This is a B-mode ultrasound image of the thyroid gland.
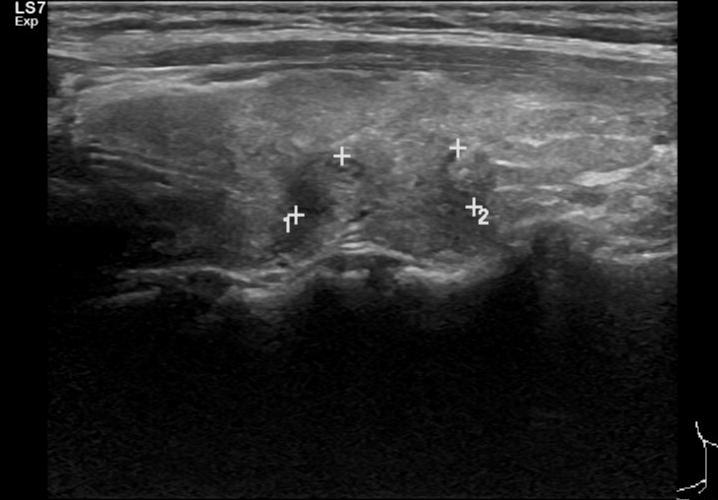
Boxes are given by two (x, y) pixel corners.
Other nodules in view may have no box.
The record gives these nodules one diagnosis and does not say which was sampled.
Findings: There are two marked nodules: (288, 158)-(357, 215); (434, 143)-(497, 202) (left to right).
Recorded diagnosis: Benign, recorded for the image as a whole.